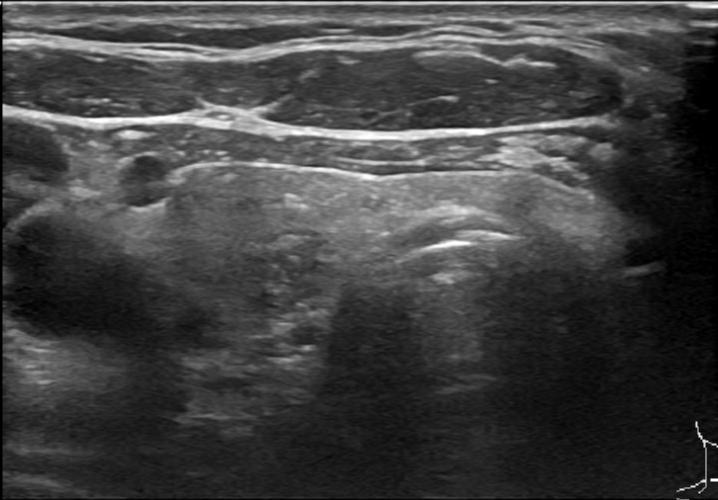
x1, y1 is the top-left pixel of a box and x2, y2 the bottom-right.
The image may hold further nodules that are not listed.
Grey-scale thyroid ultrasound image.
Biopsy-proven malignant nodule at (x1=248 y1=214 x2=322 y2=318).